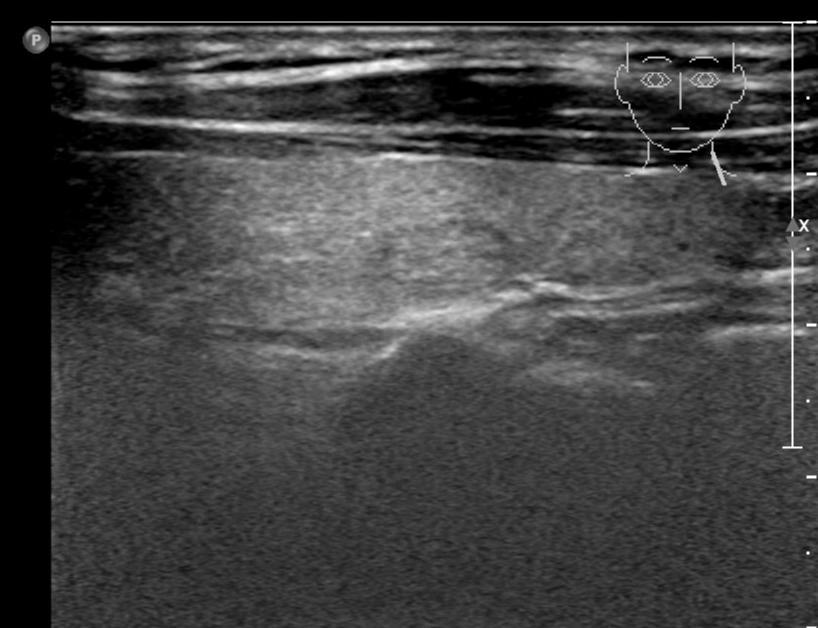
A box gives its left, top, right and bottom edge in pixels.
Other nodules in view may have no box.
B-mode ultrasound of the thyroid.
FINDINGS
Thyroid nodule at [364, 208, 536, 314].
BIOPSY
Benign nodule.